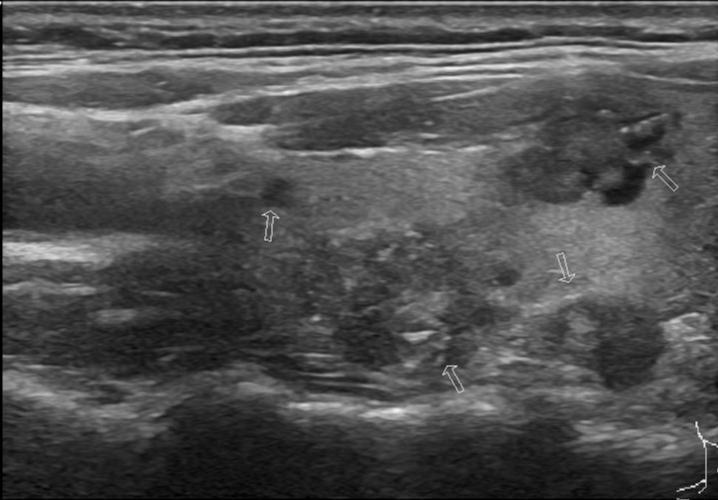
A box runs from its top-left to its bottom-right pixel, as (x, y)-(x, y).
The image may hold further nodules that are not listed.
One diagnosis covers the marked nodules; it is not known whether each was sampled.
Still image from a thyroid ultrasound examination.
Findings: Three nodules are marked, from left to right: (289, 222)-(523, 377); (509, 83)-(681, 211); (546, 290)-(662, 395).
Recorded diagnosis: Malignant, recorded for the image as a whole.